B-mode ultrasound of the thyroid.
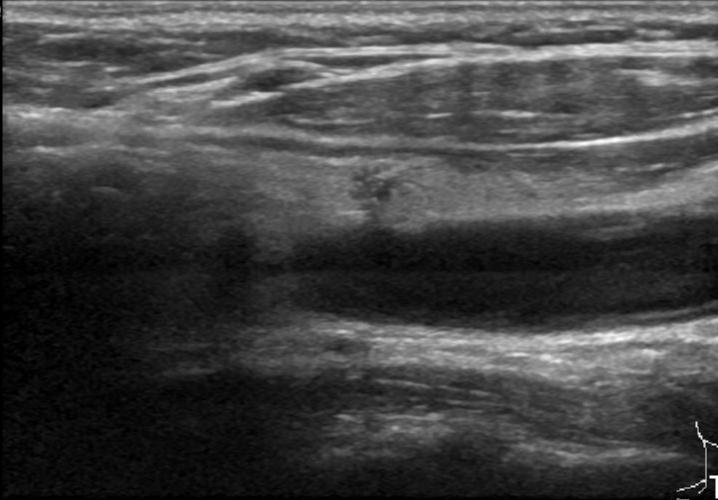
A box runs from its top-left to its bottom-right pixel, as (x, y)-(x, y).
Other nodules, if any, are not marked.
Finding: A thyroid nodule is seen at (339, 158)-(398, 214).
Outcome: Malignant nodule.